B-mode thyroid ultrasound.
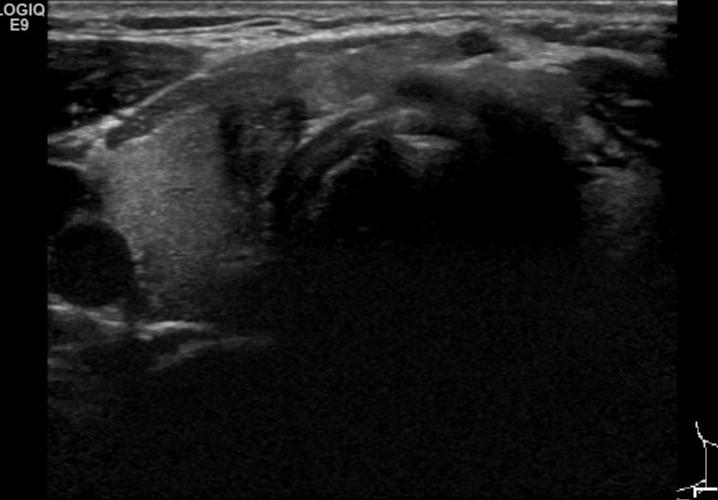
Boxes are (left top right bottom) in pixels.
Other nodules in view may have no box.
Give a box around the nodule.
At (204 79 315 214).
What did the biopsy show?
It was malignant on biopsy.